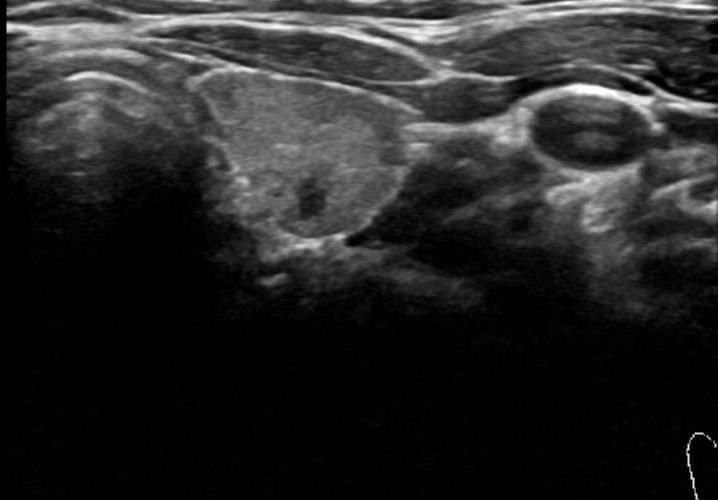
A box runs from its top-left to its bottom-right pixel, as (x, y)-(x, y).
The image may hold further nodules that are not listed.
Thyroid sonogram, B-mode.
Thyroid nodule at (291, 164)-(333, 224). Its width is under a tenth of the image's. Biopsy confirmed a malignant nodule.